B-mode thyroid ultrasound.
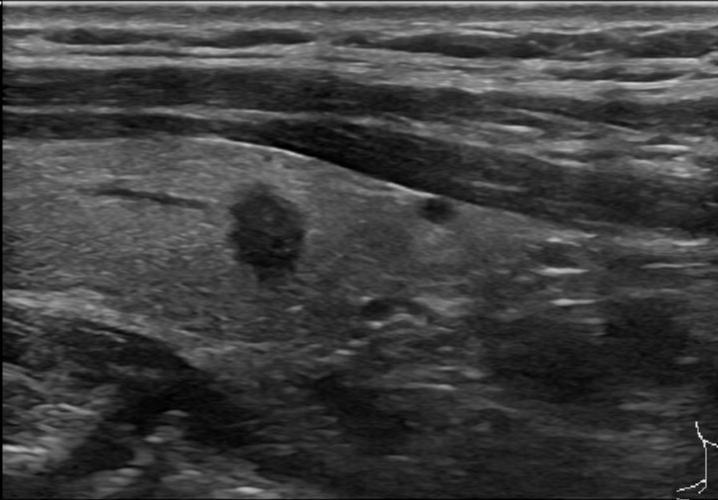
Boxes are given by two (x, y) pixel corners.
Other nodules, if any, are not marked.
FINDINGS
A nodule lies at (217, 172)-(316, 285).
BIOPSY
Malignant.